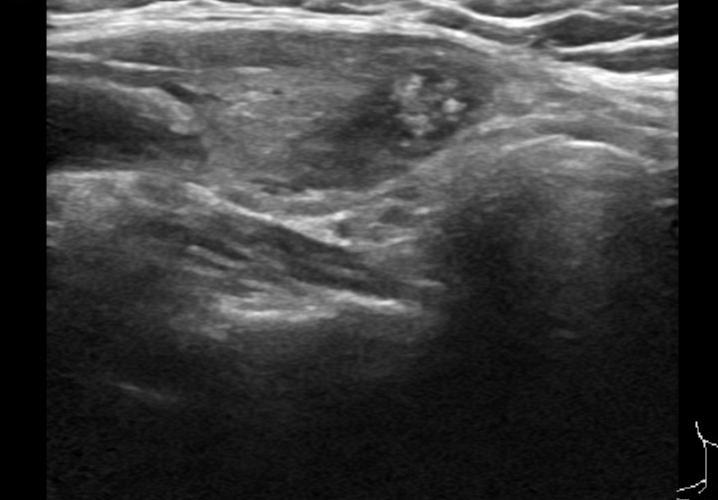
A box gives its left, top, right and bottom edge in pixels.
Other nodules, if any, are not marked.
Ultrasound of the thyroid gland, two-dimensional grey-scale view.
Biopsy-proven malignant nodule at [376, 59, 476, 147]. It spans about an eighth of the image width.